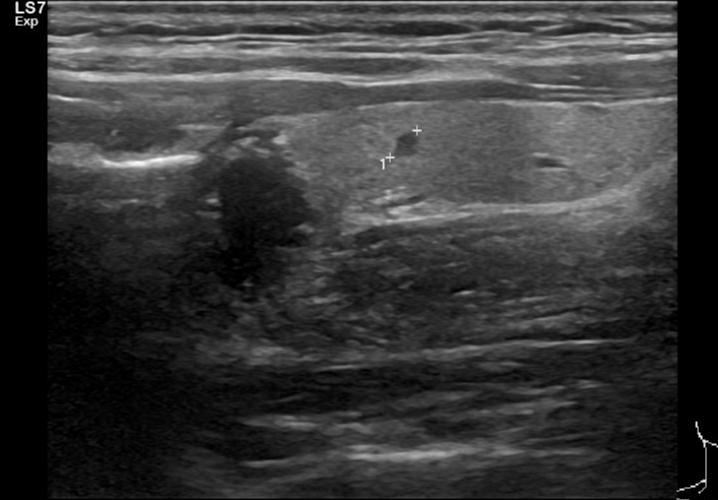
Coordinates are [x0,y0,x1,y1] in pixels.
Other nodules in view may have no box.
B-mode thyroid ultrasound.
Biopsy result: benign
Nodule: [388,126,425,159]